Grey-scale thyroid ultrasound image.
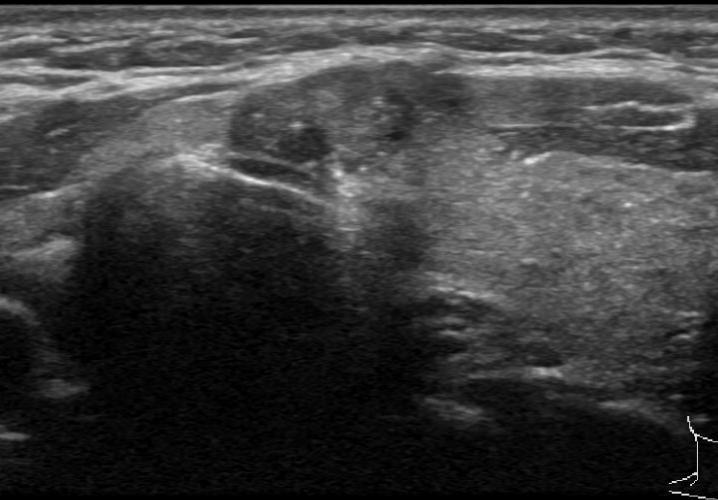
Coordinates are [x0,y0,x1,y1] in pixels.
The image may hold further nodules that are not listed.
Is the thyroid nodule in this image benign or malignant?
Biopsy showed a malignant nodule.
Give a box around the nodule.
At [220,65,438,186].